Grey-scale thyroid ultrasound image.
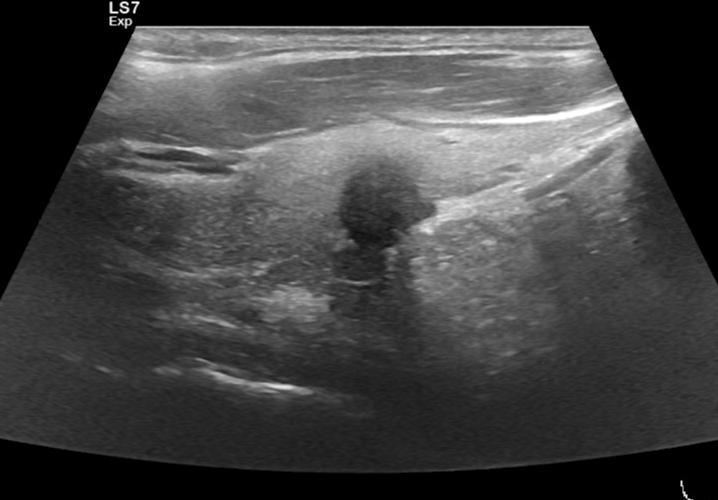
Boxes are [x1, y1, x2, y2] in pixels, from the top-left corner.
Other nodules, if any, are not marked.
There is a thyroid nodule at [337, 156, 446, 291]. The biopsy-confirmed diagnosis is malignant.